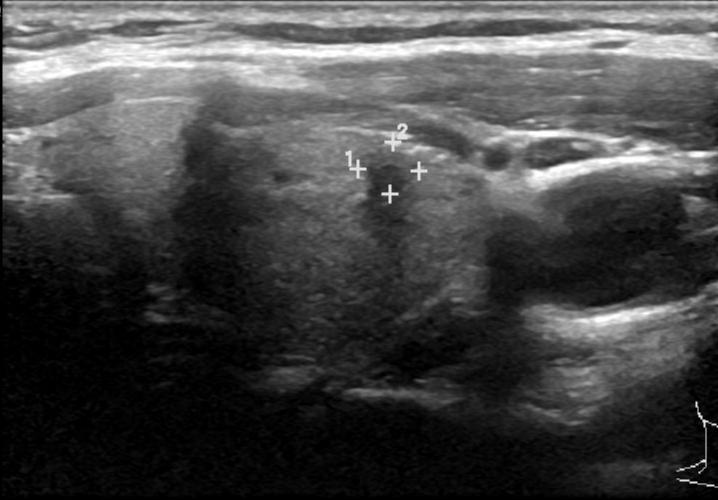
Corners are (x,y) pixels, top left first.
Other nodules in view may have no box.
Still image from a thyroid ultrasound examination.
Ultrasound: A thyroid nodule is seen at (363,142) to (410,191).
Biopsy: Malignant.